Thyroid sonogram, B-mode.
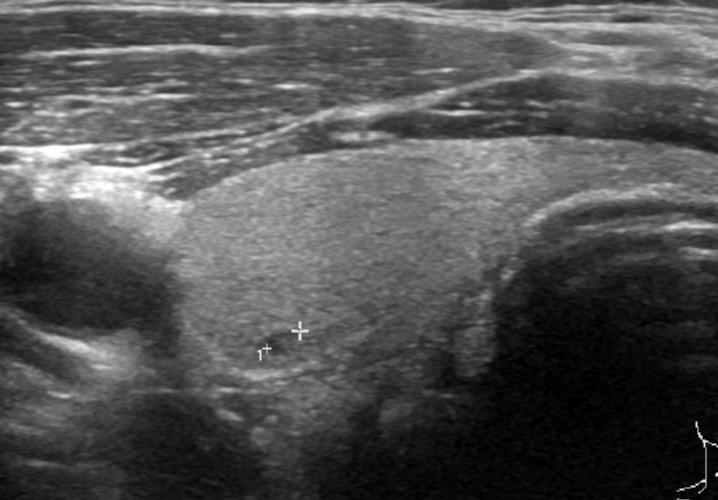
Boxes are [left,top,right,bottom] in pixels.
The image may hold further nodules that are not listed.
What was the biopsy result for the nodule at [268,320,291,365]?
It was benign on biopsy.